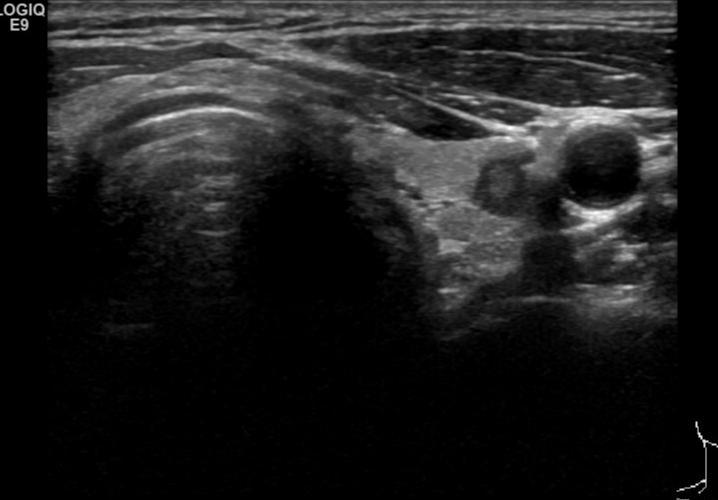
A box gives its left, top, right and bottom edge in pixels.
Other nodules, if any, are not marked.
Thyroid sonogram, B-mode.
FINDINGS
A thyroid nodule occupies [472, 147, 537, 219].
BIOPSY
Malignant.